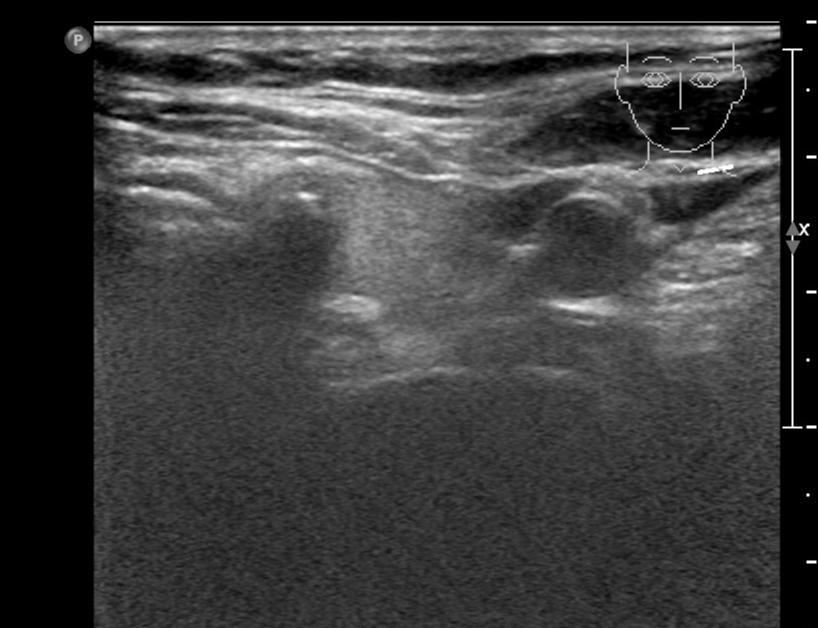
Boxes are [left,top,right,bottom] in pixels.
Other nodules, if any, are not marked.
B-mode ultrasound of the thyroid.
FINDINGS
There is a thyroid nodule at [240,163,346,285].
BIOPSY
Malignant.